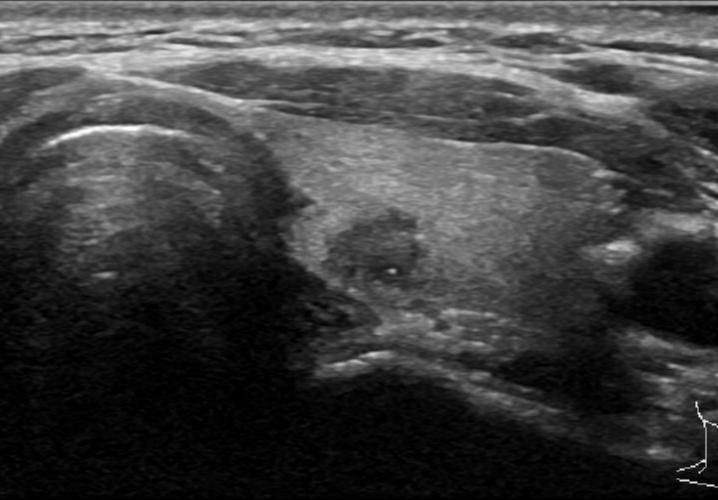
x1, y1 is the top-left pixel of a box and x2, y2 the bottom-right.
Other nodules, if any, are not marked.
Thyroid sonogram, B-mode.
Biopsy-proven malignant nodule at (x1=327 y1=193 x2=443 y2=296).